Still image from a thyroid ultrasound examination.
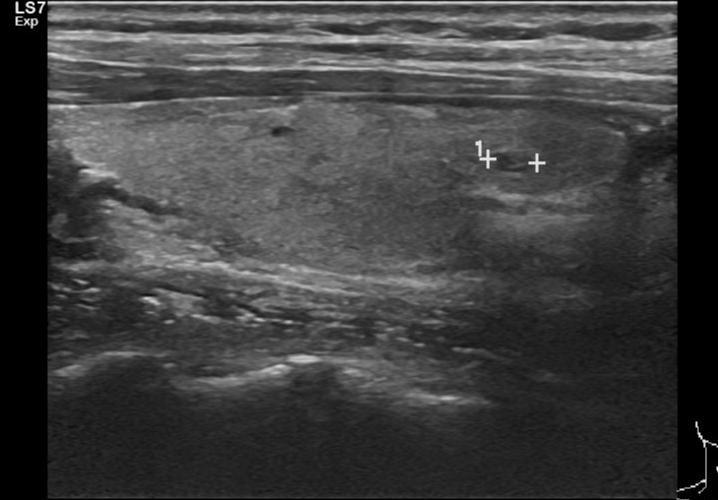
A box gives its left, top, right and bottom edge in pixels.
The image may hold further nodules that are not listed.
Findings: A thyroid nodule is seen at [491, 143, 533, 179].
Pathology: Benign.